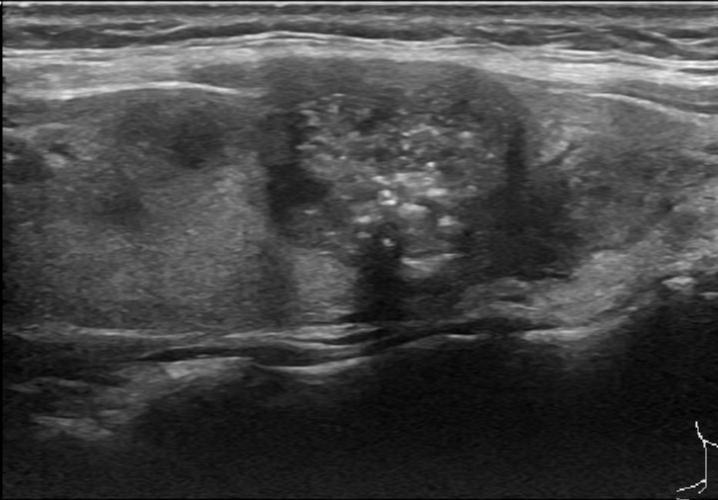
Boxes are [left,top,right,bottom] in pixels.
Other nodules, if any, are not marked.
This is a B-mode ultrasound image of the thyroid gland.
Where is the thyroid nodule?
The nodule is at [239,62,535,276].
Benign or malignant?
It was malignant on biopsy.